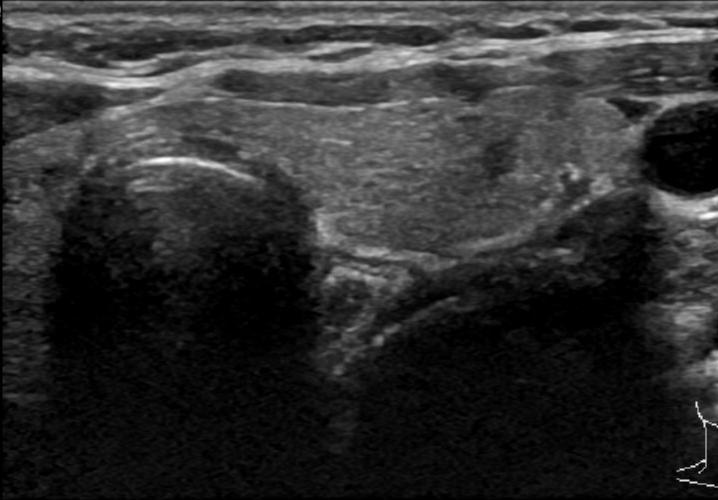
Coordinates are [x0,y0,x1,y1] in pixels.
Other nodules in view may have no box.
Neck ultrasound showing the thyroid, grey scale.
{"nodules": [{"box": [469,127,523,184]}], "biopsy": "malignant"}